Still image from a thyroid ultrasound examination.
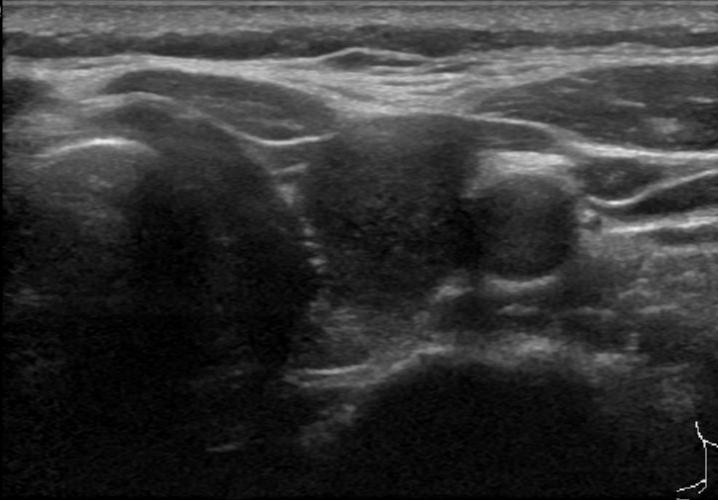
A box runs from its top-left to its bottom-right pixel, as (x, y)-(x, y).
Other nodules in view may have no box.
Malignant nodule (biopsy-confirmed): (292, 105)-(496, 332).